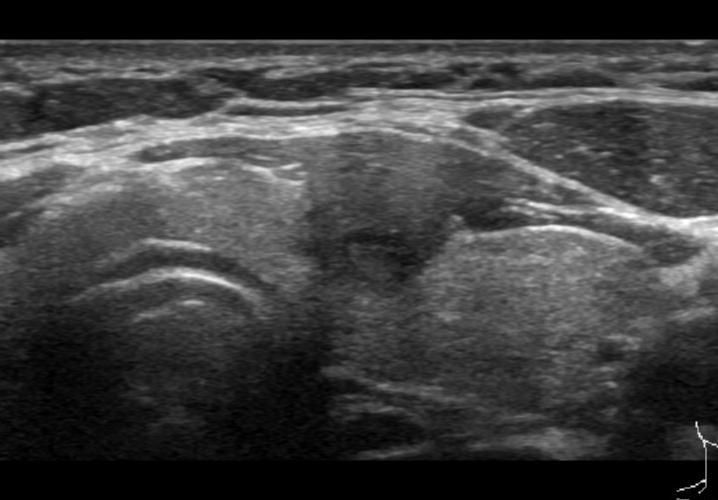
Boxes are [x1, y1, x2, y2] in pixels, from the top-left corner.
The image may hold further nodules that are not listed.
Still image from a thyroid ultrasound examination.
There is a thyroid nodule at [285, 147, 468, 299]. It was malignant on biopsy.